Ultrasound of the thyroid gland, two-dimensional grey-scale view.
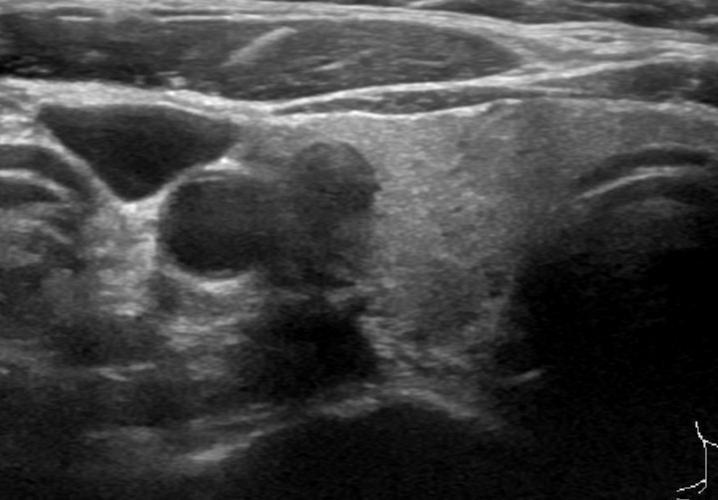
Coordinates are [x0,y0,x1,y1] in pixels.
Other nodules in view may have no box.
Findings: The nodule is at [285,133,392,221].
Pathology: Benign.